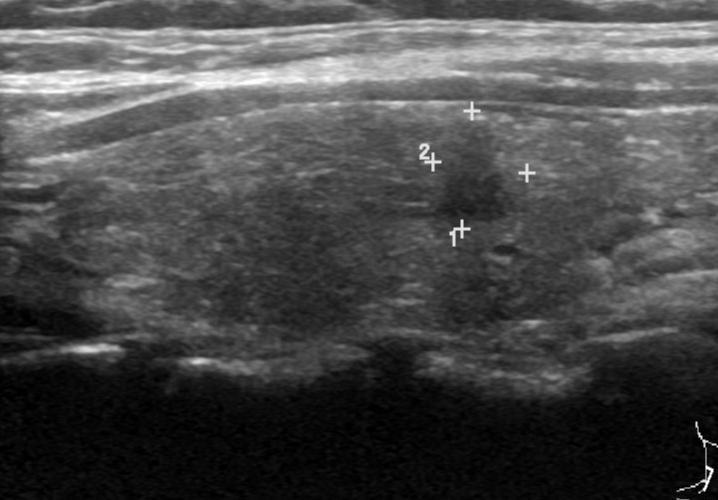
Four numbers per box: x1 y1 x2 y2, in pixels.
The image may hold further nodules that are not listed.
This is a B-mode ultrasound image of the thyroid gland.
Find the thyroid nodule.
(430 118 513 231)
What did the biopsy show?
It was malignant on biopsy.